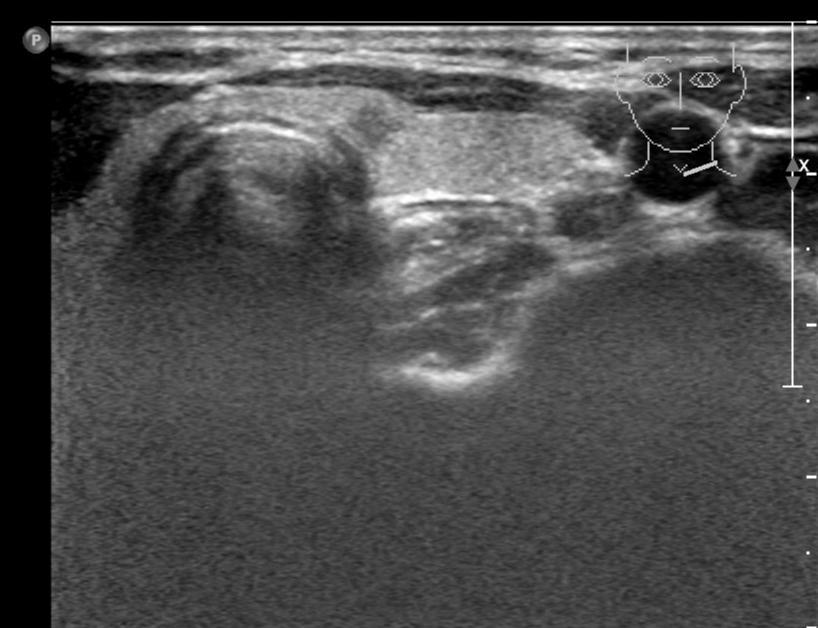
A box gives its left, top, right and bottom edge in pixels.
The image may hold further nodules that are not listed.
Neck ultrasound showing the thyroid, grey scale.
A thyroid nodule is seen at [347, 83, 411, 159]. Malignant on biopsy.